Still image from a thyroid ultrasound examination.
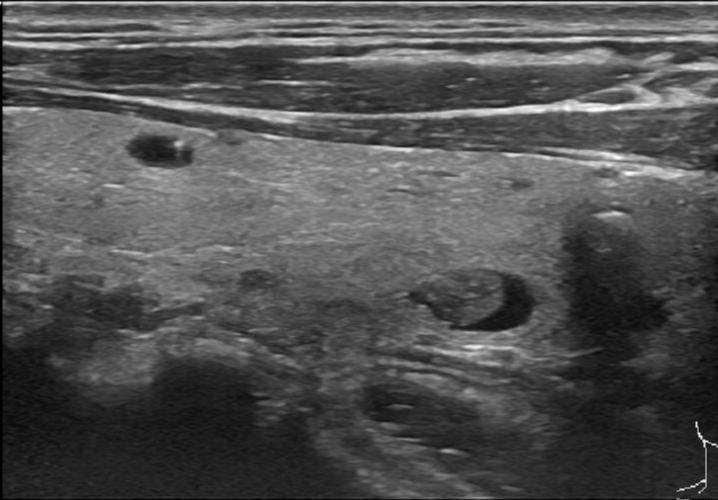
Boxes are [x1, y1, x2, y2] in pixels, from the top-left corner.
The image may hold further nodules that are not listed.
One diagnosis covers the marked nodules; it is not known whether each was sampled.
FINDINGS
Two nodules, left to right, at [120, 127, 206, 176]; [409, 259, 540, 336].
DIAGNOSIS
Benign (one diagnosis for the nodules together).